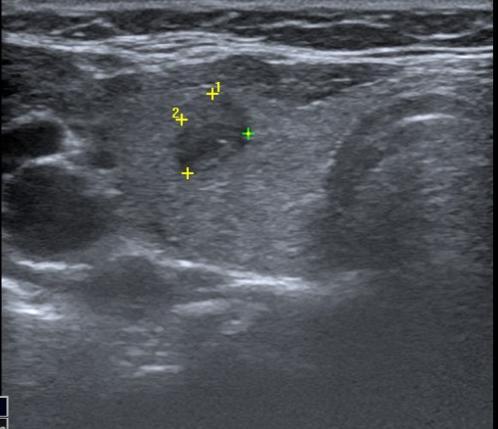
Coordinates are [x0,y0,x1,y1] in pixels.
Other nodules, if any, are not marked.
This is a B-mode ultrasound image of the thyroid gland.
Biopsy-proven benign nodule at [180,94,247,173].